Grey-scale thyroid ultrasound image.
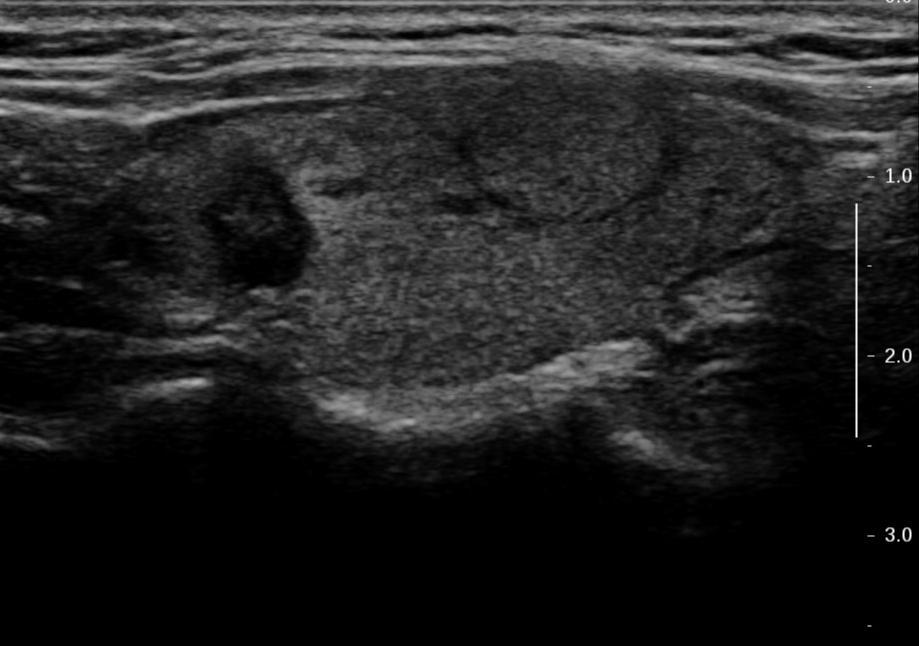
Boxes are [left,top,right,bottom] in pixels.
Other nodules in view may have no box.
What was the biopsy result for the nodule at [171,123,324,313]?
It was malignant on biopsy.